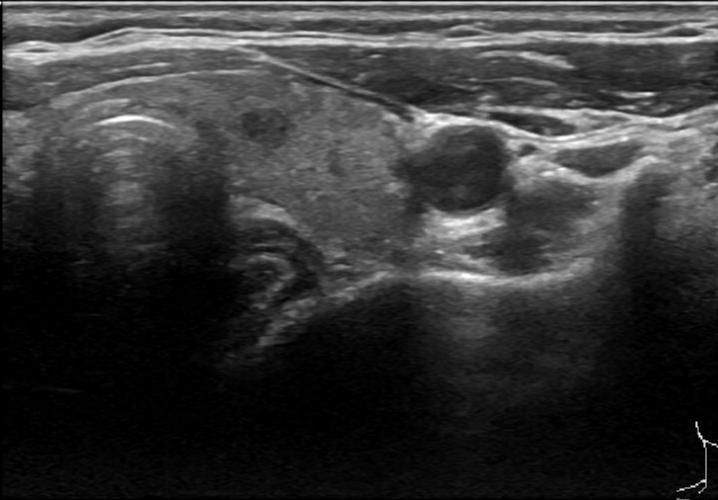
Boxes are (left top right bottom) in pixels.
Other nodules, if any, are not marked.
Grey-scale thyroid ultrasound image.
Ultrasound: A nodule lies at (228 103 306 156). It spans about a tenth of the image width.
Biopsy: Malignant nodule.